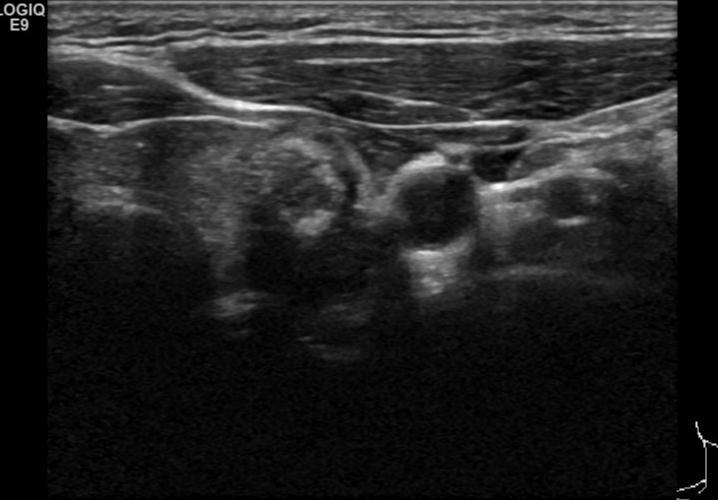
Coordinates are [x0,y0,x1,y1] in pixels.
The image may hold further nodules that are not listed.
Thyroid sonogram, B-mode.
{"nodules": [{"box": [244,122,358,254]}], "biopsy": "malignant"}